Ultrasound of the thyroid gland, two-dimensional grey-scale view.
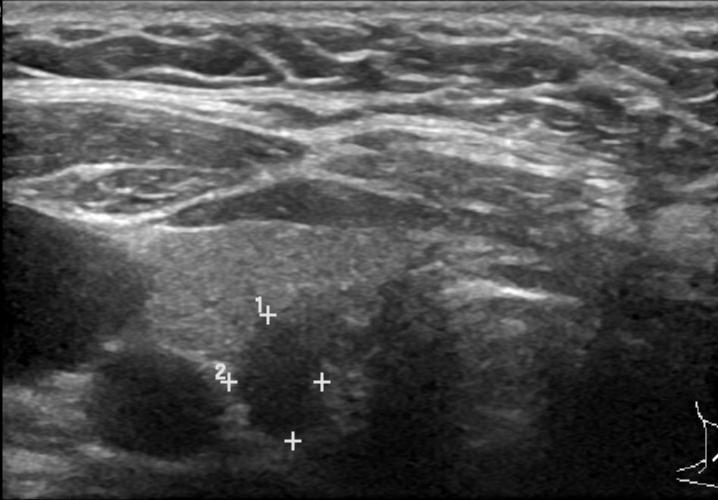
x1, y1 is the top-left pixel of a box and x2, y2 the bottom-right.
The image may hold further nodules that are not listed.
Biopsy-proven malignant nodule at (x1=234 y1=314 x2=320 y2=436).